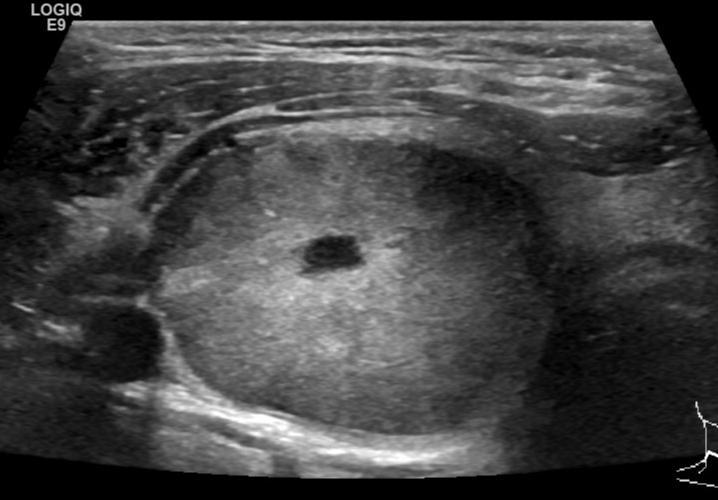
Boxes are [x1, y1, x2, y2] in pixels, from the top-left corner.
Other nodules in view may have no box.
Neck ultrasound showing the thyroid, grey scale.
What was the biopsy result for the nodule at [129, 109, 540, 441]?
It was benign on biopsy.